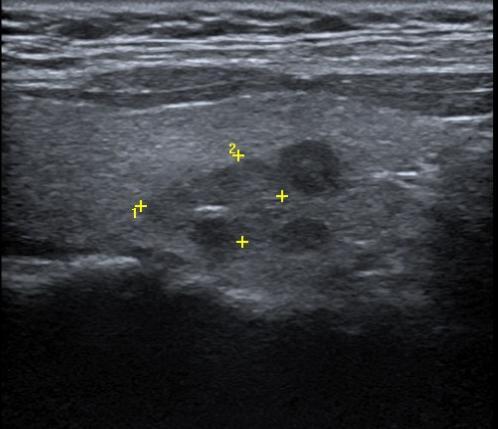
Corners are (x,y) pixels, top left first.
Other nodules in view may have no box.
This is a B-mode ultrasound image of the thyroid gland.
Malignant nodule (biopsy-confirmed): (149,158) to (280,243).